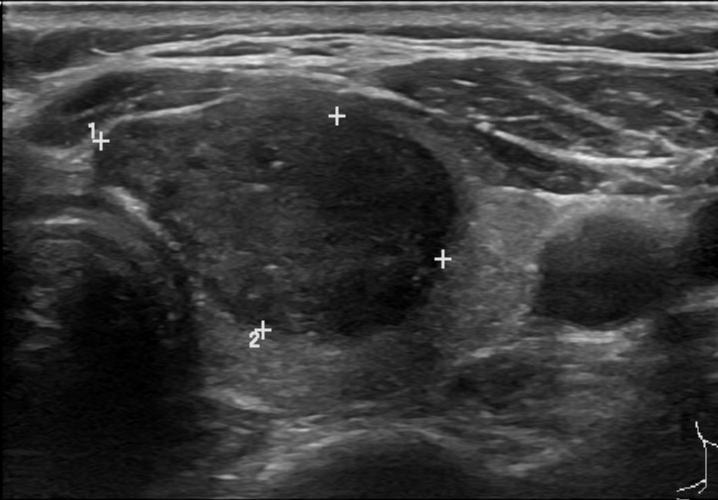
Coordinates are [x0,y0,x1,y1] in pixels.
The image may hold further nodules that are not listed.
B-mode thyroid ultrasound.
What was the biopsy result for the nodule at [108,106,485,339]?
Malignant.